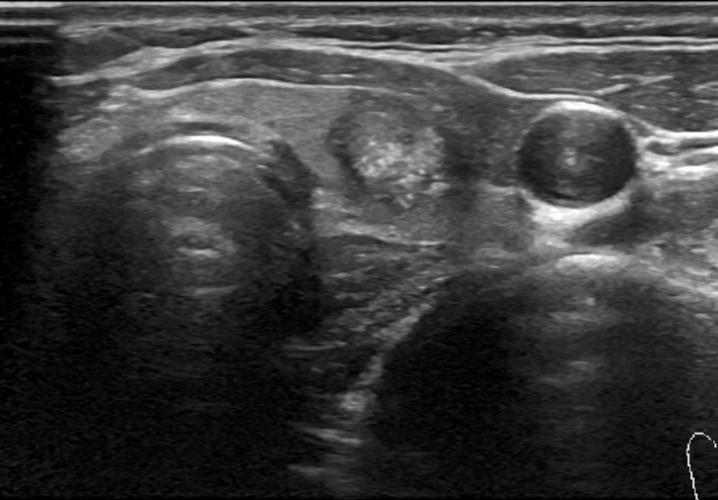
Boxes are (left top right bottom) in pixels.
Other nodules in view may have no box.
Ultrasound of the thyroid gland, two-dimensional grey-scale view.
Finding: A thyroid nodule is seen at (320 85 463 215).
Outcome: Malignant nodule.